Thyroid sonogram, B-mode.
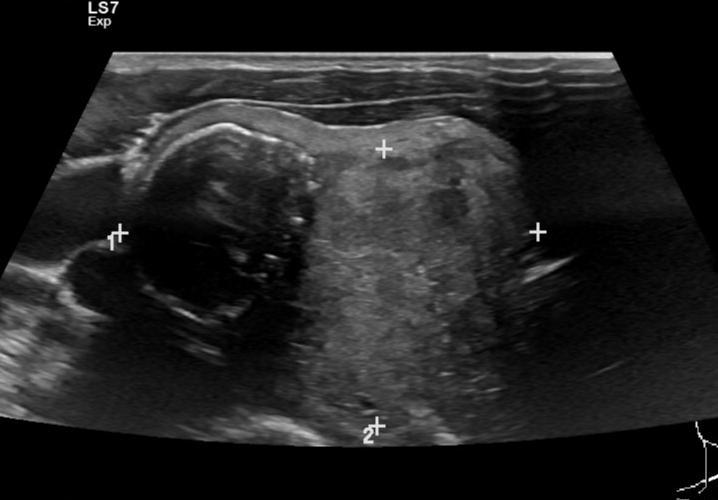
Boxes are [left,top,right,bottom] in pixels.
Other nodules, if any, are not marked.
The nodule is at [130,118,546,409]. Its width is about three fifths of the image's. Biopsy result: malignant.